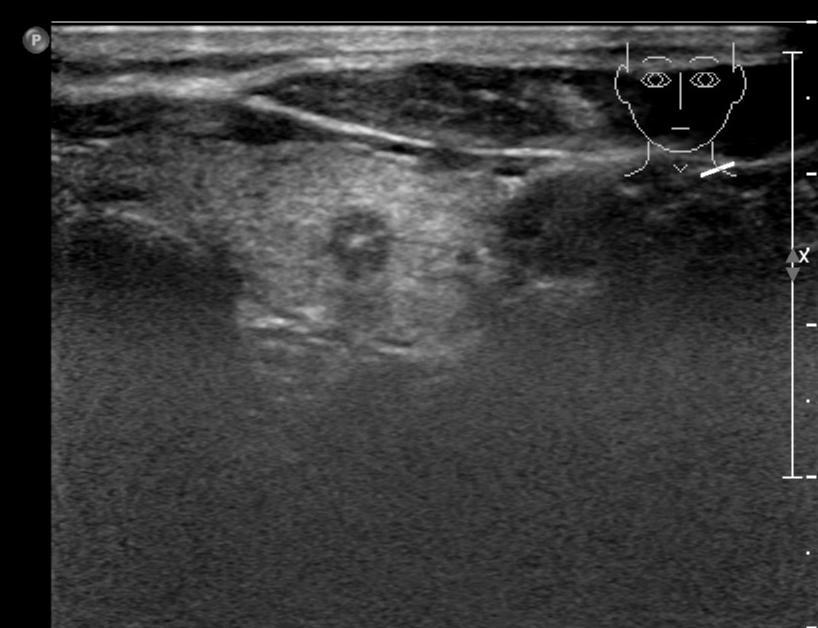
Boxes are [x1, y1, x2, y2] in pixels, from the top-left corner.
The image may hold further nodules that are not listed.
Ultrasound of the thyroid gland, two-dimensional grey-scale view.
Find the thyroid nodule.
The nodule is at [319, 201, 398, 283].
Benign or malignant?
It was malignant on biopsy.